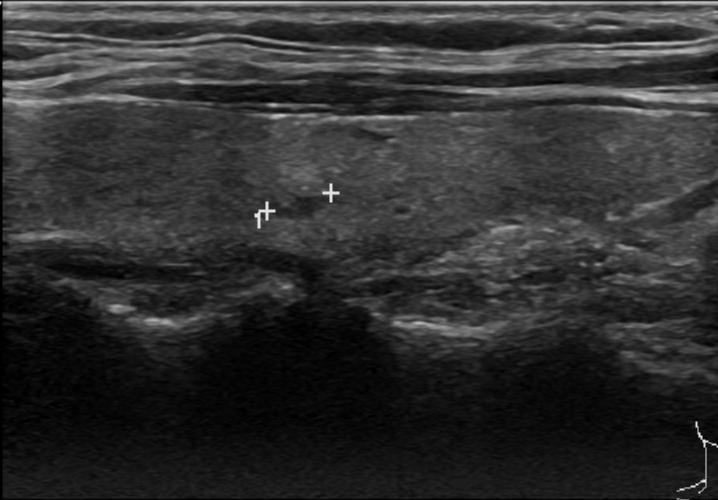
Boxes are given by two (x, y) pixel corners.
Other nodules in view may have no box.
Neck ultrasound showing the thyroid, grey scale.
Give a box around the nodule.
At (267, 176)-(331, 230).
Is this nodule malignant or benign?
It was benign on biopsy.